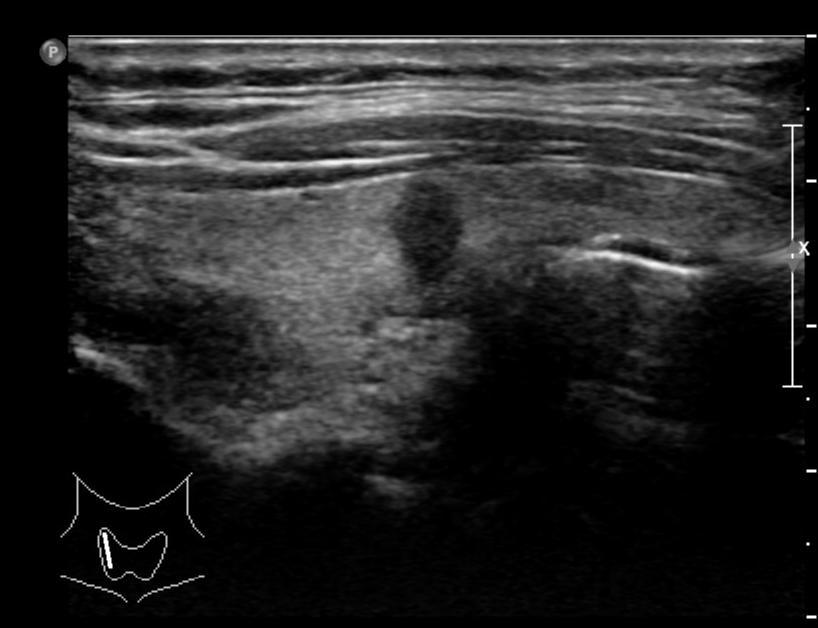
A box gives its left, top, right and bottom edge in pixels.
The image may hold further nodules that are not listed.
This is a B-mode ultrasound image of the thyroid gland.
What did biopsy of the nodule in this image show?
Malignant.
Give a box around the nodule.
The nodule is at [378, 169, 483, 291].